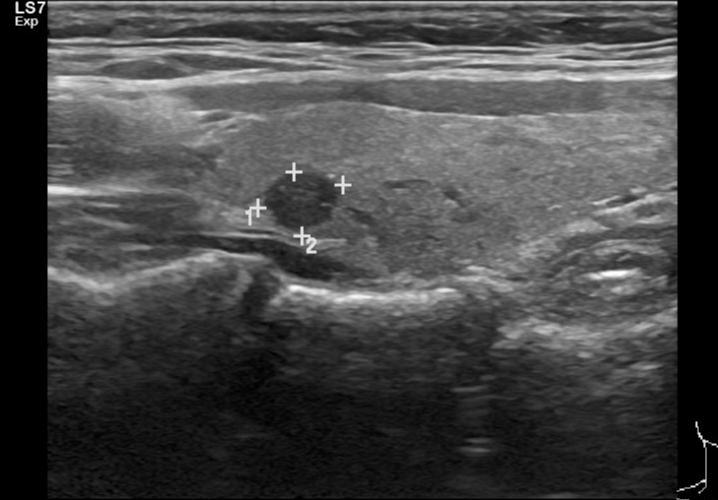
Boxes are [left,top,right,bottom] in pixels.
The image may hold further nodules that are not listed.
Grey-scale thyroid ultrasound image.
Location: [259,171,340,228]
Pathology: malignant